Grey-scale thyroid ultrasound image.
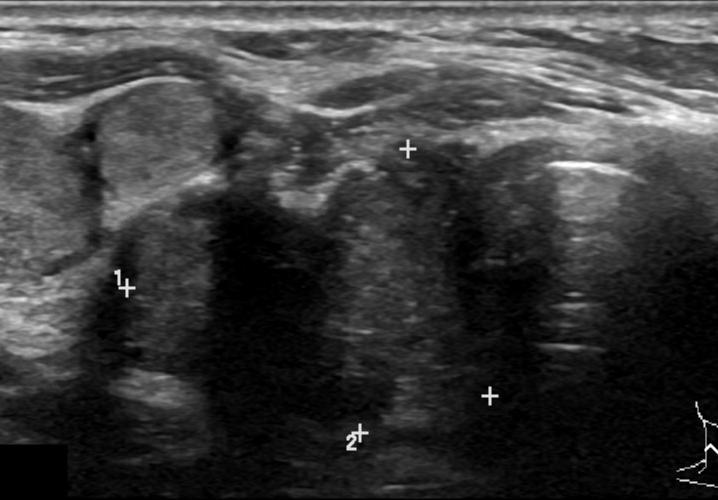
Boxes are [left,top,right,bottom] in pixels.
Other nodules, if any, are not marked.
Nodule: [105,166,451,444]
Biopsy result: malignant